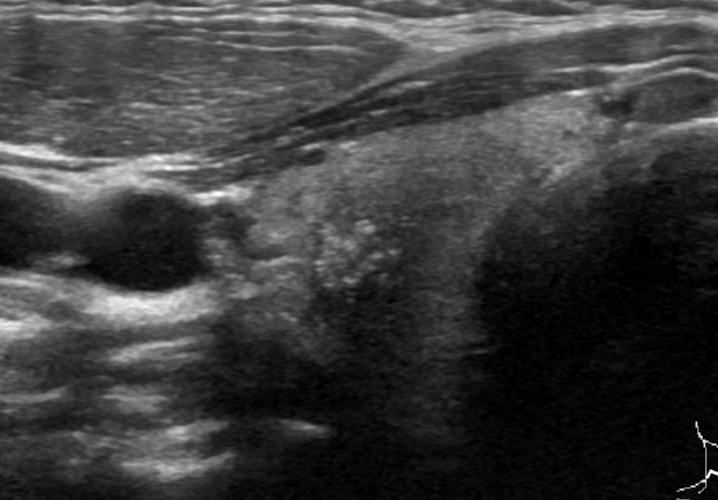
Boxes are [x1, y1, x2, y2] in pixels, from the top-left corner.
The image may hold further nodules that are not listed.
Ultrasound of the thyroid gland, two-dimensional grey-scale view.
FINDINGS
A thyroid nodule occupies [300, 196, 409, 299]. Its width is about a sixth of the image's.
BIOPSY
Malignant.